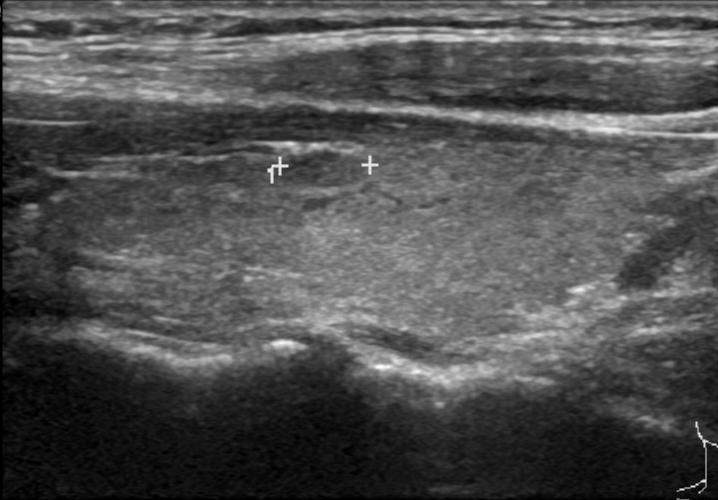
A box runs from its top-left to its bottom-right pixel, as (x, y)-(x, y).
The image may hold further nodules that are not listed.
B-mode thyroid ultrasound.
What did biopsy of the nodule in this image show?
Benign.
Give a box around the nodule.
The nodule is at (281, 144)-(362, 202).